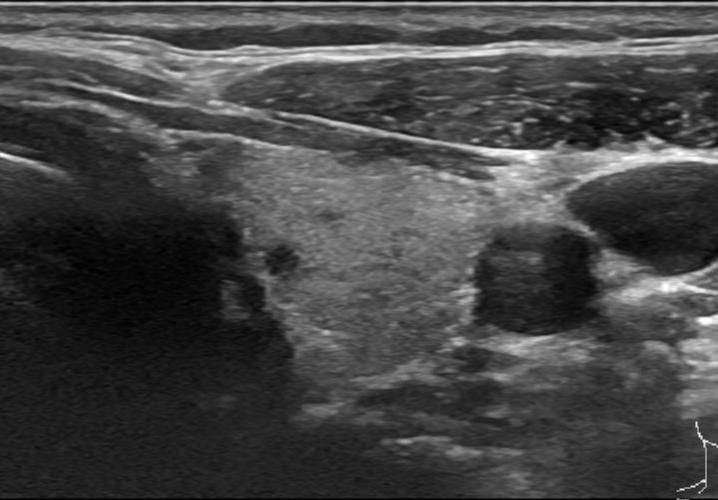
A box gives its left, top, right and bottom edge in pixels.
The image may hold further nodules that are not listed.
Grey-scale thyroid ultrasound image.
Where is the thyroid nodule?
At [258, 236, 309, 282].
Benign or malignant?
It was benign on biopsy.